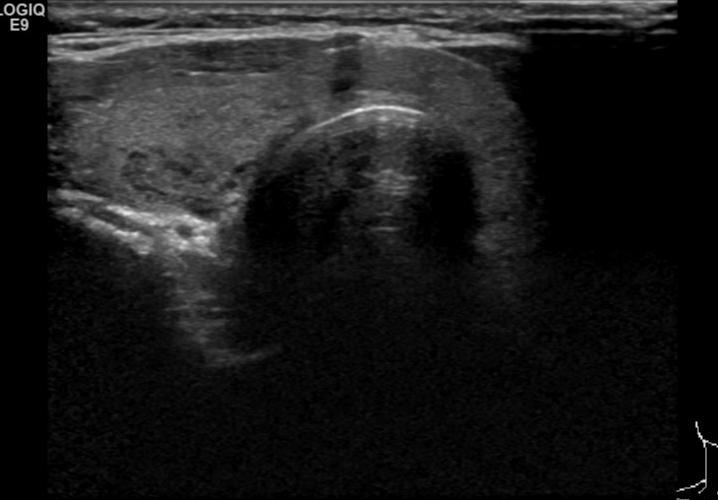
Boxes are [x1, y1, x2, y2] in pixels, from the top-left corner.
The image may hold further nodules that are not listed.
Thyroid sonogram, B-mode.
A thyroid nodule is seen at [319, 33, 368, 109]. Malignant on biopsy.